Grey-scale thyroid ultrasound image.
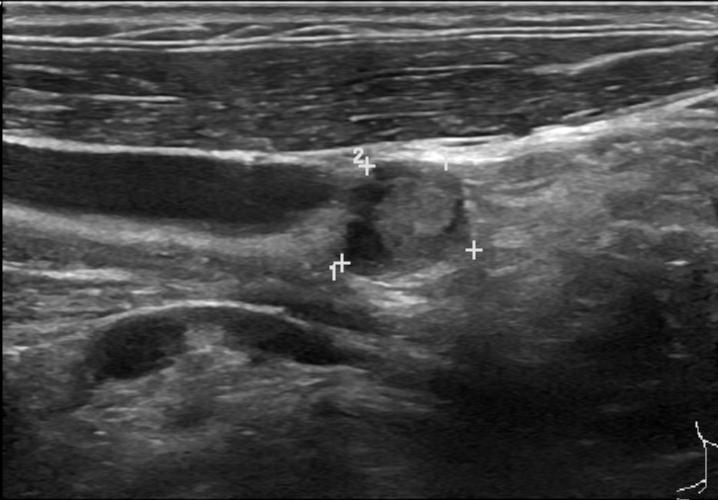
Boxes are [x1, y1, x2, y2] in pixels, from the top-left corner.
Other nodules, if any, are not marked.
{"nodules": [{"box": [342, 165, 473, 280]}], "biopsy": "malignant"}